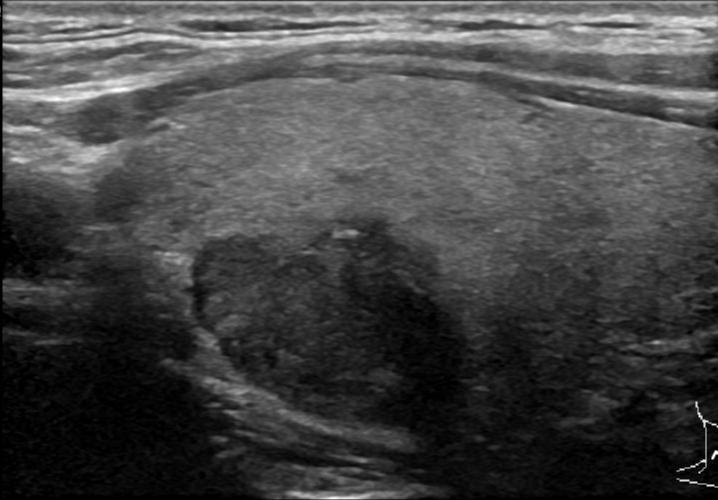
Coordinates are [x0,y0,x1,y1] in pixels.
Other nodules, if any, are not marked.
Thyroid sonogram, B-mode.
Nodule: [180,190,494,442]
Biopsy result: malignant